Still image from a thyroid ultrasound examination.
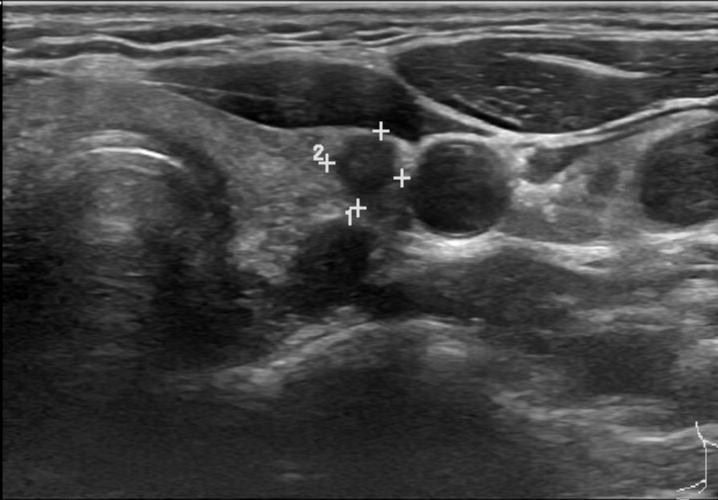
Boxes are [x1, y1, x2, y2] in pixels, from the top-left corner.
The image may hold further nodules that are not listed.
At [333, 130, 400, 203] there is a thyroid nodule that proved malignant on biopsy.